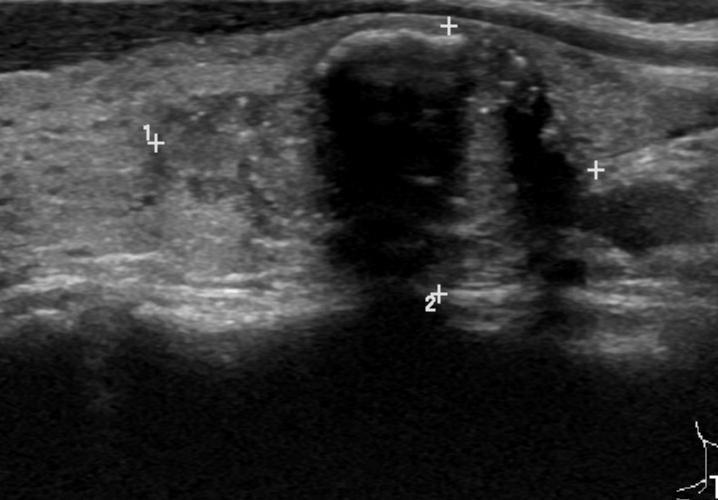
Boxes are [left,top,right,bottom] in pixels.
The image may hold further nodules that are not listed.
This is a B-mode ultrasound image of the thyroid gland.
{"nodules": [{"box": [160,33,586,302]}], "biopsy": "malignant"}